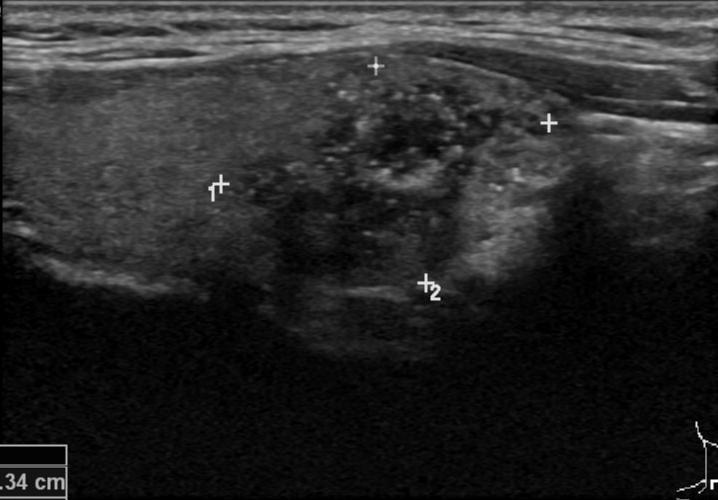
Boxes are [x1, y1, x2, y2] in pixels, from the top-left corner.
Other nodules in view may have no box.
Grey-scale thyroid ultrasound image.
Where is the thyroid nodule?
At [227, 67, 537, 277].
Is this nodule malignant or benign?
Malignant on biopsy.